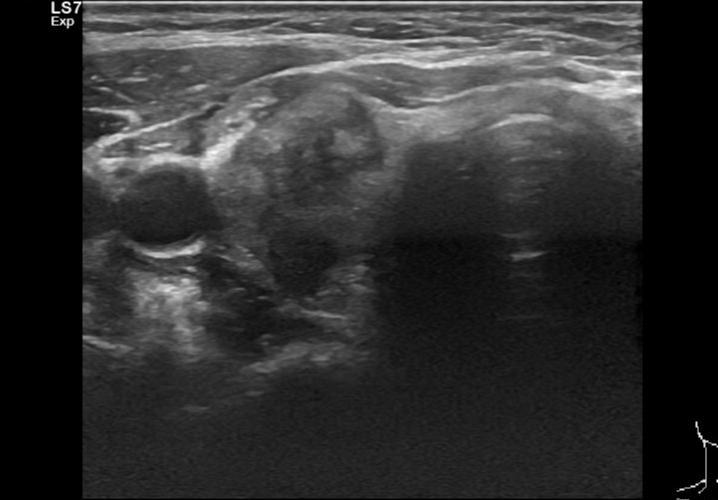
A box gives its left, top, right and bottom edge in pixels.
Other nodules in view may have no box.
Still image from a thyroid ultrasound examination.
Nodule: [232, 81, 388, 204]
Biopsy result: malignant